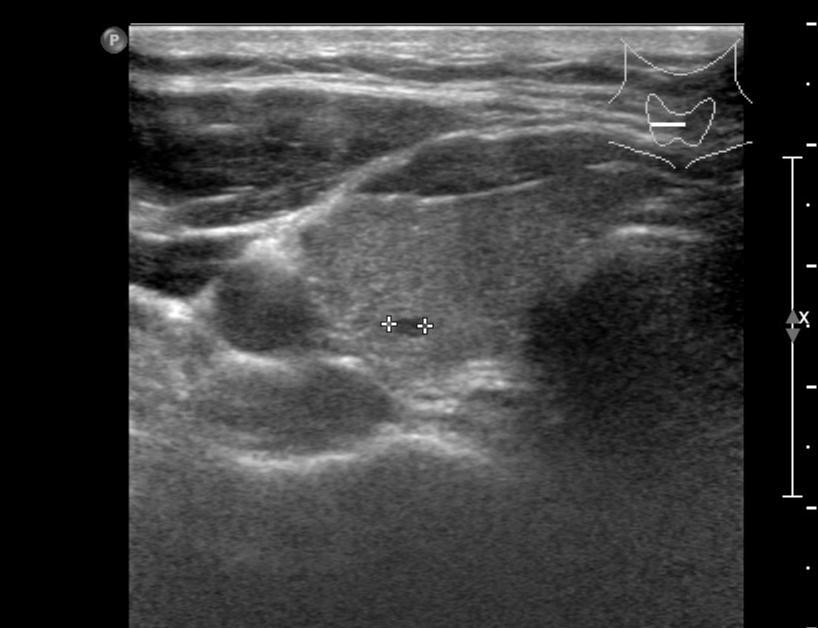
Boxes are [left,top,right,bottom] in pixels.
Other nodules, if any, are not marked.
Thyroid sonogram, B-mode.
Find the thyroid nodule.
At [399,300,421,348].
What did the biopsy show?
Benign.